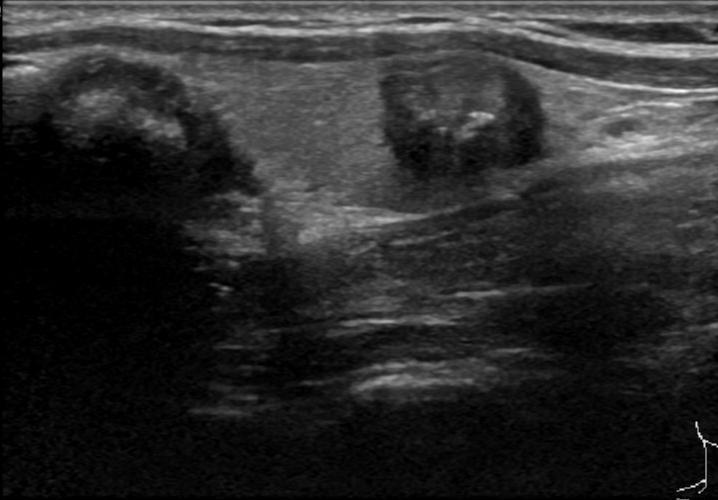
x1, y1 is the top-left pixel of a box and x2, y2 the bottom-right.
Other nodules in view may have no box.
B-mode ultrasound of the thyroid.
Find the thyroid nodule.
At (x1=357 y1=45 x2=559 y2=187).
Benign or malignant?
It was malignant on biopsy.